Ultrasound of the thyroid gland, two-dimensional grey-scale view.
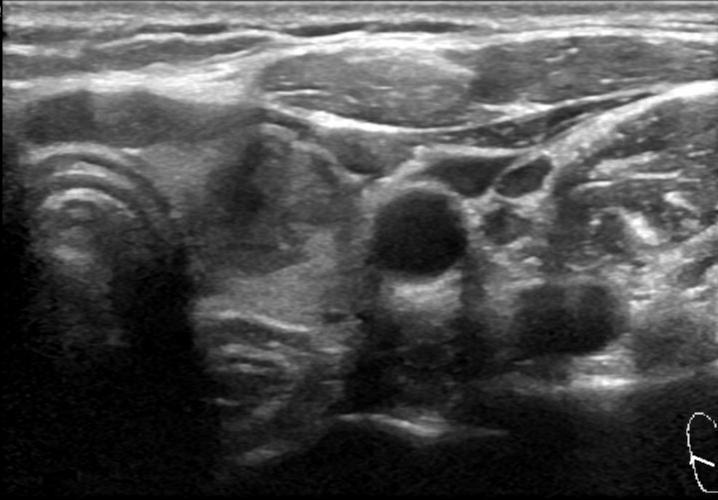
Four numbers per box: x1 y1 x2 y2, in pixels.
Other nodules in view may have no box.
A thyroid nodule occupies (169 121 365 287). Its width is about a quarter of the image's. It was malignant on biopsy.